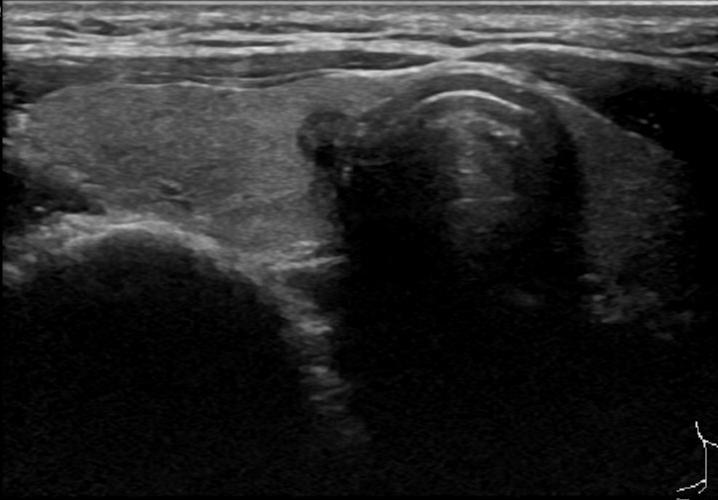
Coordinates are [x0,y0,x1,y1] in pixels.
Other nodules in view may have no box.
B-mode thyroid ultrasound.
{"nodules": [{"box": [287,105,358,177]}], "biopsy": "malignant"}